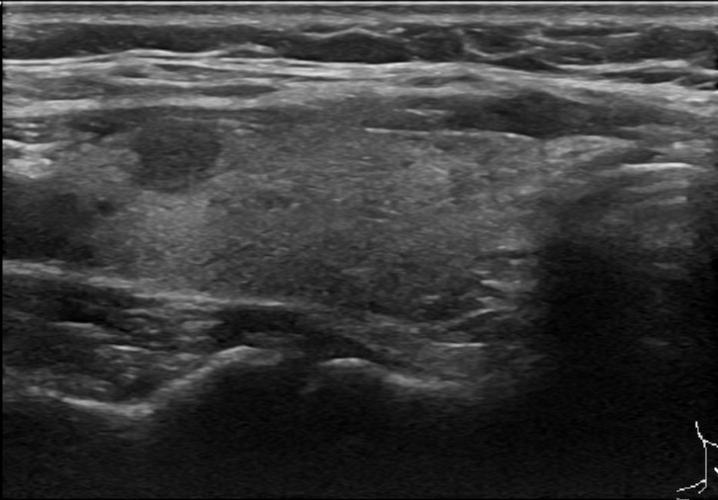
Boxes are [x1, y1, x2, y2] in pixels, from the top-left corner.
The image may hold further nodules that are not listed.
Thyroid sonogram, B-mode.
{"nodules": [{"box": [108, 113, 235, 207]}], "biopsy": "malignant"}